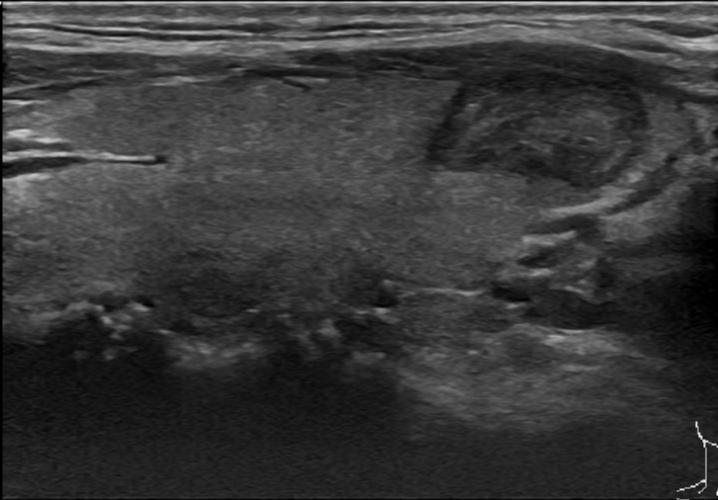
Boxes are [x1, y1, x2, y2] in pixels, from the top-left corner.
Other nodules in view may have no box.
B-mode thyroid ultrasound.
{"nodules": [{"box": [426, 51, 663, 193]}], "biopsy": "malignant"}